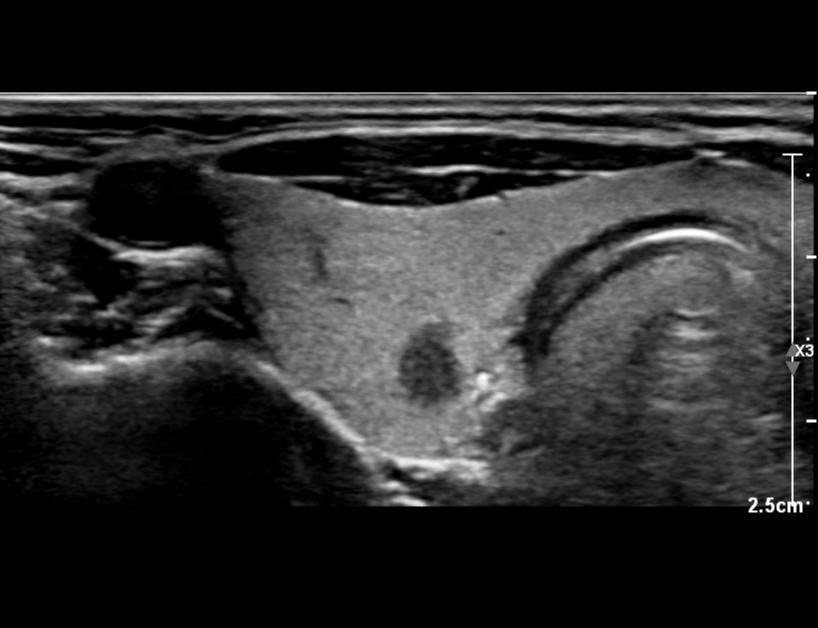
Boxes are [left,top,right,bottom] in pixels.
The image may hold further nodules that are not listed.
B-mode thyroid ultrasound.
FINDINGS
A nodule lies at [395,317,468,421].
BIOPSY
Malignant.